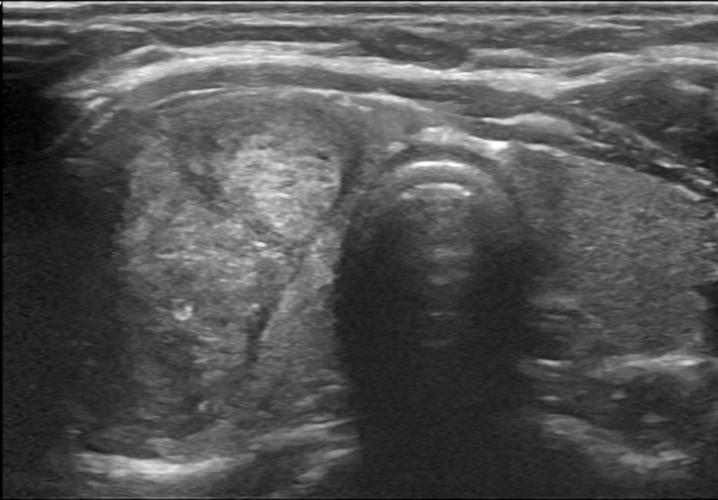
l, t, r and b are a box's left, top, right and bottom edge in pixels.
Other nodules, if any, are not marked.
B-mode thyroid ultrasound.
FINDINGS
A thyroid nodule is seen at (l=90, t=81, r=373, b=433).
BIOPSY
Malignant.